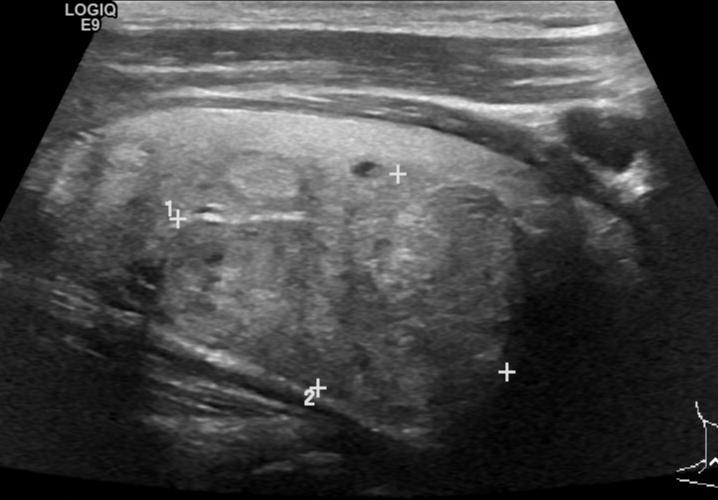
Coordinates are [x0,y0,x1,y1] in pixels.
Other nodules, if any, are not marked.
Neck ultrasound showing the thyroid, grey scale.
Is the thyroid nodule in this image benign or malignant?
Benign on biopsy.
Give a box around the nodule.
[182,141,504,386]